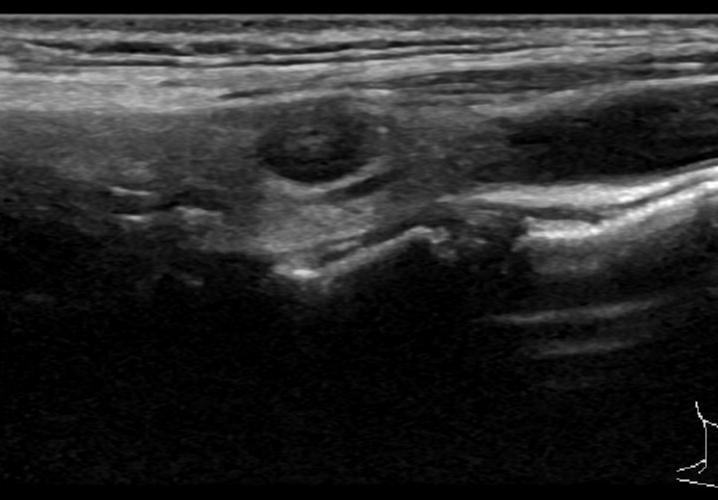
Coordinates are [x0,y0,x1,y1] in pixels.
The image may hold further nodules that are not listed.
B-mode thyroid ultrasound.
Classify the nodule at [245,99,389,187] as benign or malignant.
Benign.